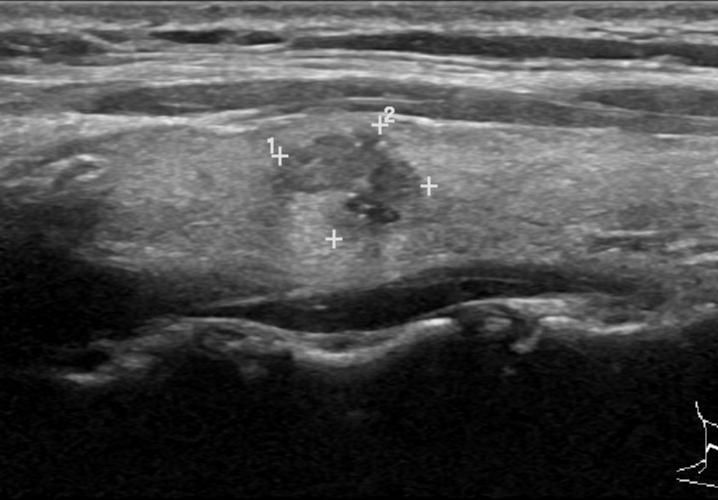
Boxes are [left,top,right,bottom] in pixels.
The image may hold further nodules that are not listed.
Ultrasound of the thyroid gland, two-dimensional grey-scale view.
{"nodules": [{"box": [281,123,420,232]}], "biopsy": "malignant"}